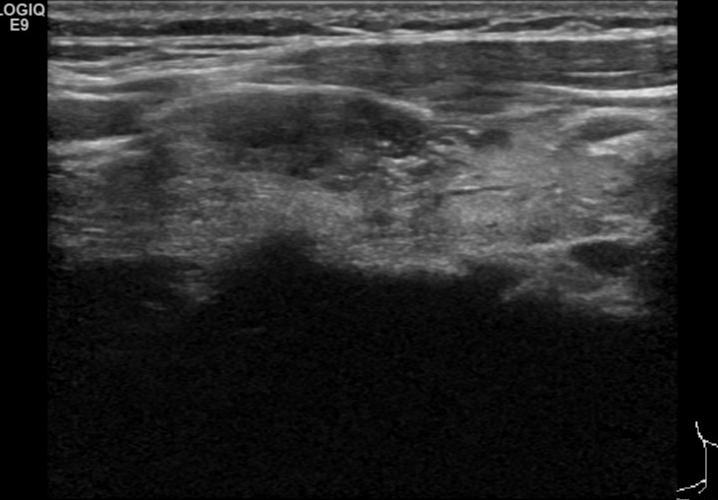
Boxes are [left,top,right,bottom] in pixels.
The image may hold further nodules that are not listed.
Grey-scale thyroid ultrasound image.
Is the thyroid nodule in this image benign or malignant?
It was malignant on biopsy.
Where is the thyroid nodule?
At [203,85,519,195].